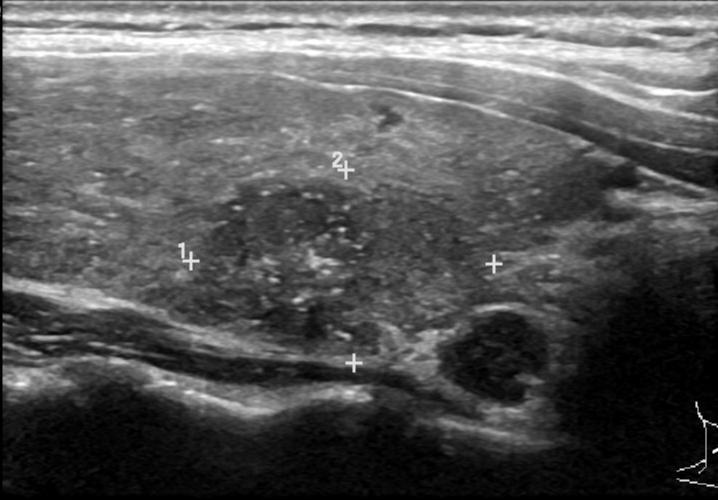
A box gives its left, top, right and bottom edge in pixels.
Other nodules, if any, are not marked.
Still image from a thyroid ultrasound examination.
Finding: The nodule is at [196, 170, 489, 356].
Outcome: Malignant nodule.